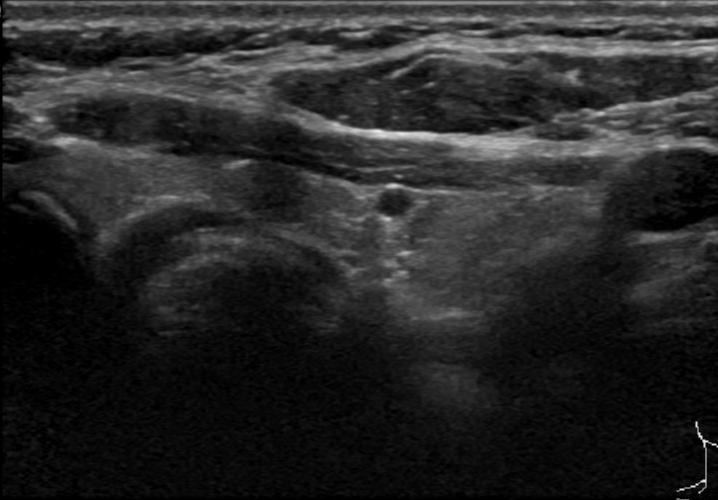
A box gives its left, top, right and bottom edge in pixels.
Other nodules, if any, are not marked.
This is a B-mode ultrasound image of the thyroid gland.
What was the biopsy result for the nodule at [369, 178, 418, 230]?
Benign.